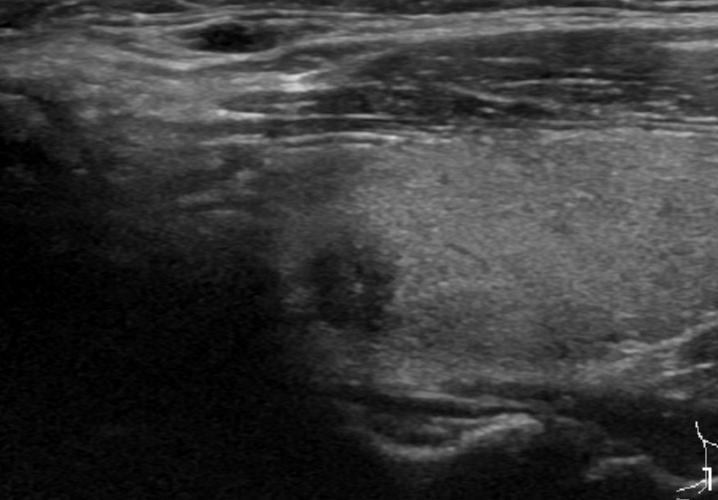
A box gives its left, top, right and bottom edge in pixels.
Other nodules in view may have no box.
Thyroid sonogram, B-mode.
Pathology: malignant
Location: [291, 228, 409, 340]